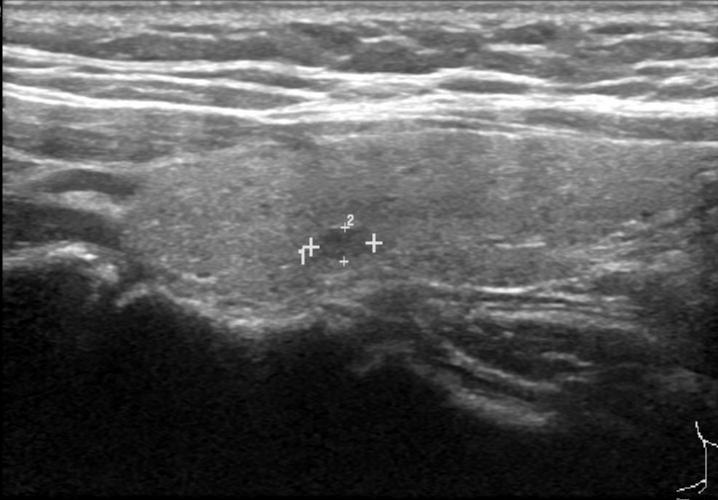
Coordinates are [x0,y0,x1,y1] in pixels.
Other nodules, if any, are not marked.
B-mode thyroid ultrasound.
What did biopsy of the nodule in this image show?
Benign.
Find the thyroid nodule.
The nodule is at [313,222,368,263].